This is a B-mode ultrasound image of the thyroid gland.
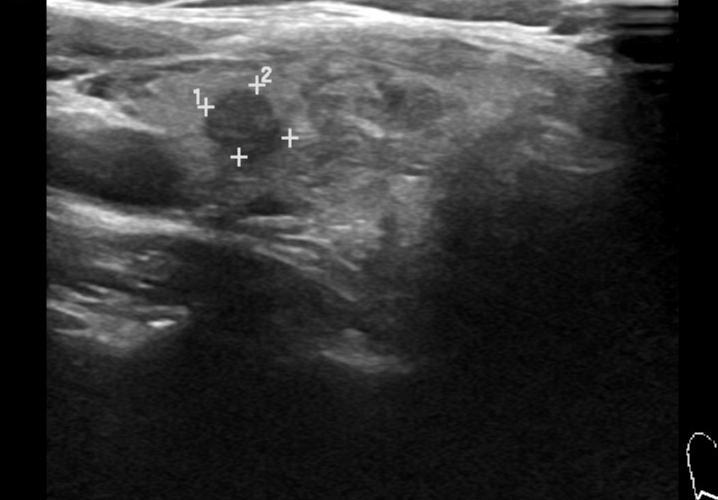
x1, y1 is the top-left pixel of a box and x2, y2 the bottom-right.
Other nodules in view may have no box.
Findings: The nodule is at (x1=206 y1=82 x2=285 y2=155). It spans about a tenth of the image width.
Pathology: Benign nodule.